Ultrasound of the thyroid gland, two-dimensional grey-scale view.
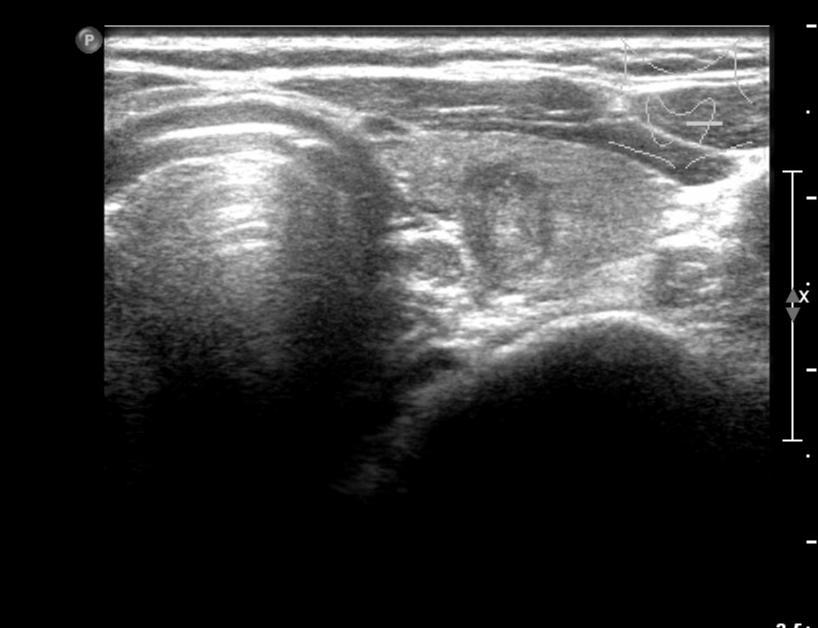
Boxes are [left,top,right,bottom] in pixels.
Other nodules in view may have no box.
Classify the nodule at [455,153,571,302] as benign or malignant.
Malignant on biopsy.